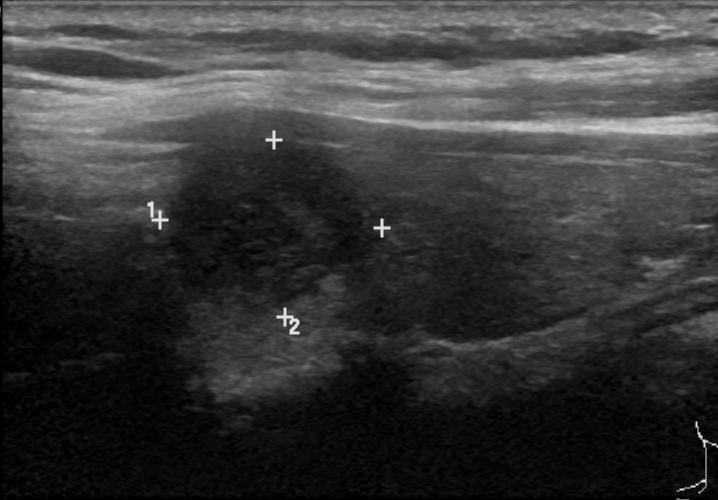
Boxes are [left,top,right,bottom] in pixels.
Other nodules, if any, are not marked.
B-mode ultrasound of the thyroid.
FINDINGS
A thyroid nodule is seen at [156,142,369,307]. Its width is about a third of the image's.
BIOPSY
Malignant nodule.